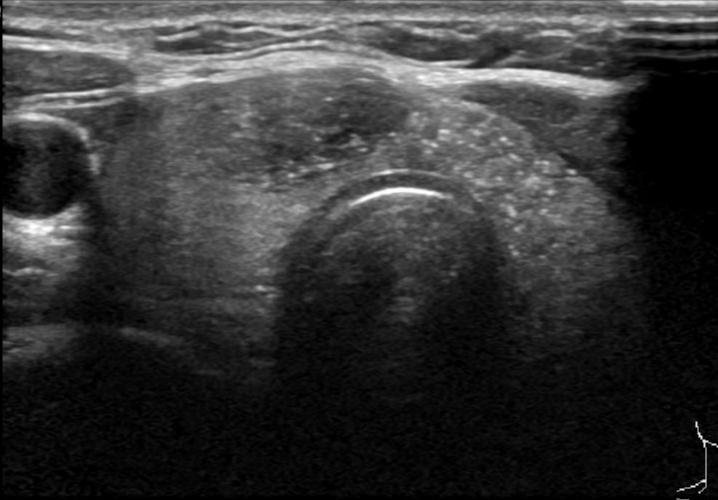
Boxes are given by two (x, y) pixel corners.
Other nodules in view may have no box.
B-mode ultrasound of the thyroid.
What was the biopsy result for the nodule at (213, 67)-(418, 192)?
Malignant on biopsy.